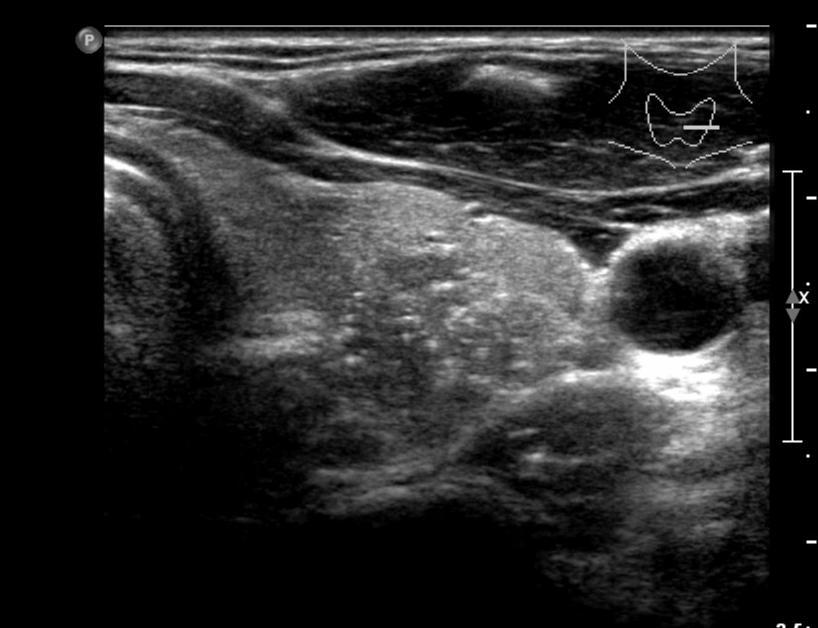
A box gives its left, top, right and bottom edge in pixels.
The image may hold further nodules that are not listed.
This is a B-mode ultrasound image of the thyroid gland.
FINDINGS
Thyroid nodule at [326, 230, 514, 430].
BIOPSY
Malignant nodule.